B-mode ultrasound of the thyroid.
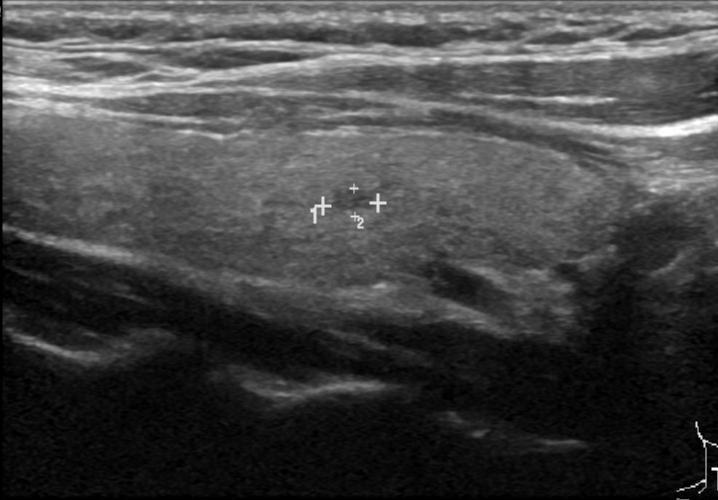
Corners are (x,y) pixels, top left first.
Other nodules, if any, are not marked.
There is a thyroid nodule at (326,187) to (376,217). It was benign on biopsy.